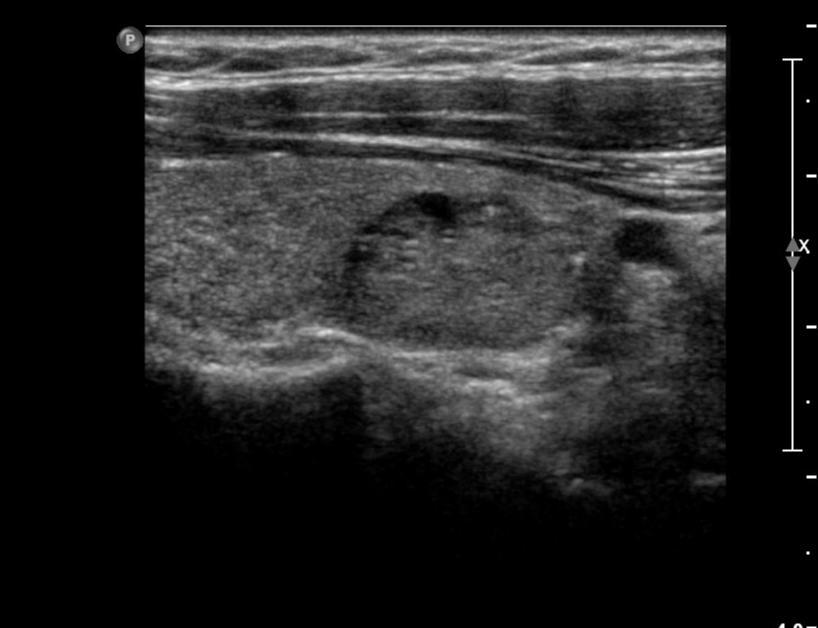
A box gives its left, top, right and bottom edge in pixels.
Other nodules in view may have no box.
B-mode ultrasound of the thyroid.
There is a thyroid nodule at [324, 174, 579, 362]. Biopsy result: benign.